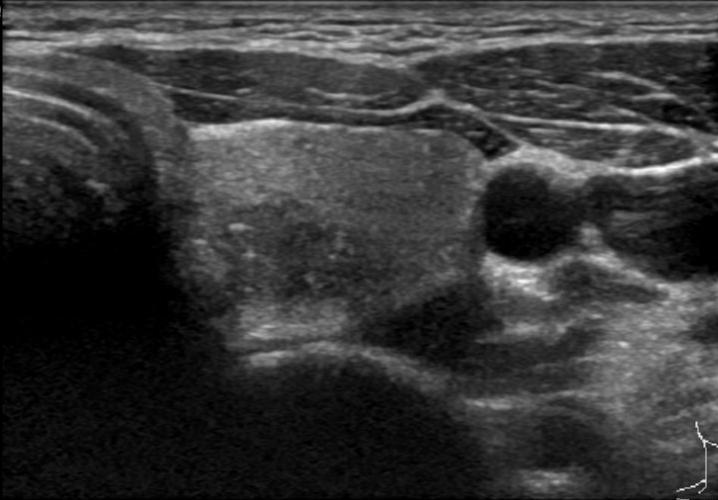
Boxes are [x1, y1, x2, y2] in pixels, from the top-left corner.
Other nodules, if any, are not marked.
Neck ultrasound showing the thyroid, grey scale.
Findings: A thyroid nodule is seen at [199, 192, 395, 321].
Pathology: Malignant nodule.